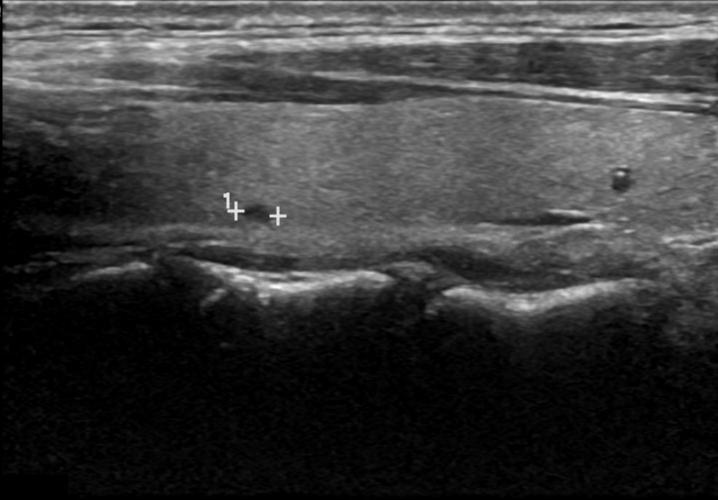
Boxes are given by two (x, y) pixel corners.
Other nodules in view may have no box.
B-mode thyroid ultrasound.
FINDINGS
A thyroid nodule occupies (243, 195)-(269, 228).
BIOPSY
Benign.